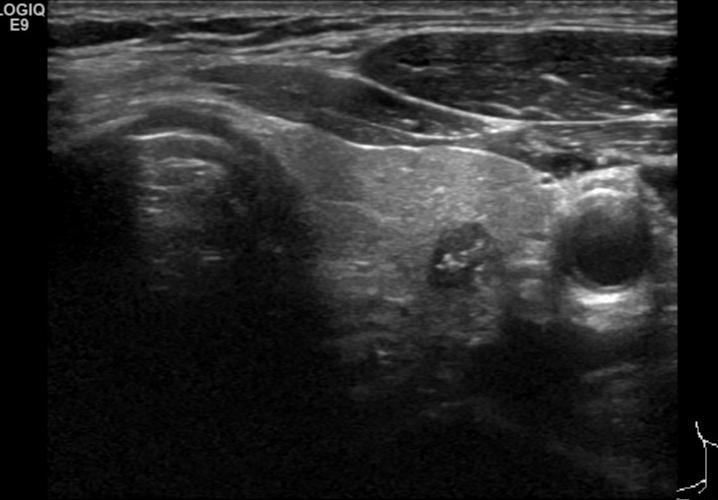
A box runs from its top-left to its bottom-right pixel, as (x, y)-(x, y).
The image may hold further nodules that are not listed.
This is a B-mode ultrasound image of the thyroid gland.
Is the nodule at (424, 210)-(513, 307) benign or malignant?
It was malignant on biopsy.